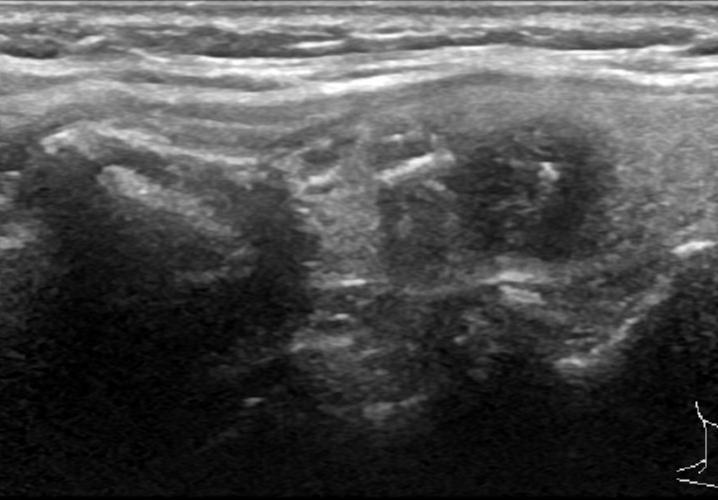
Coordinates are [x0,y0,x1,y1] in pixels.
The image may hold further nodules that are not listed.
Still image from a thyroid ultrasound examination.
At [361,138,470,191] there is a thyroid nodule that proved malignant on biopsy. It spans about a sixth of the image width.